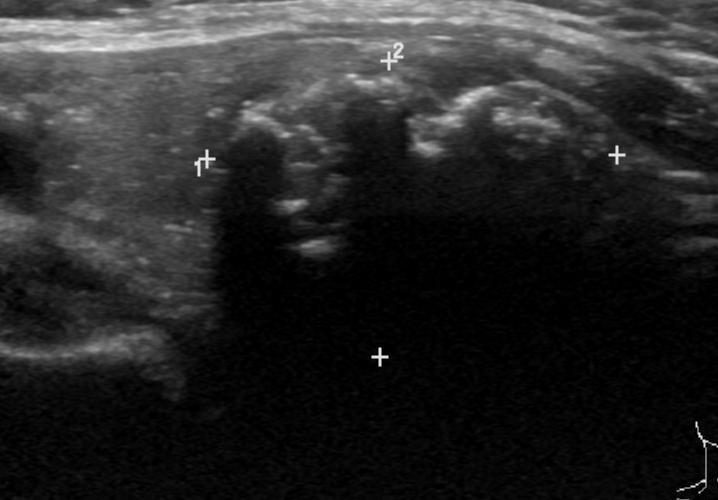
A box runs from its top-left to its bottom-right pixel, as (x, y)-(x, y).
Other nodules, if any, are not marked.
Grey-scale thyroid ultrasound image.
biopsy: malignant
nodule box: (211, 67)-(602, 337)